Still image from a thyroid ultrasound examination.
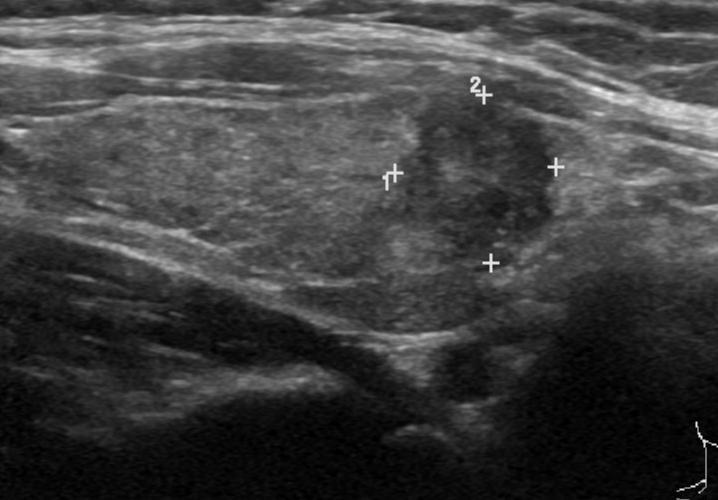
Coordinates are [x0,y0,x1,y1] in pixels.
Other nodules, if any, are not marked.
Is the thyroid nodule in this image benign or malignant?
Malignant.
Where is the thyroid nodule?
[400,89,555,258]